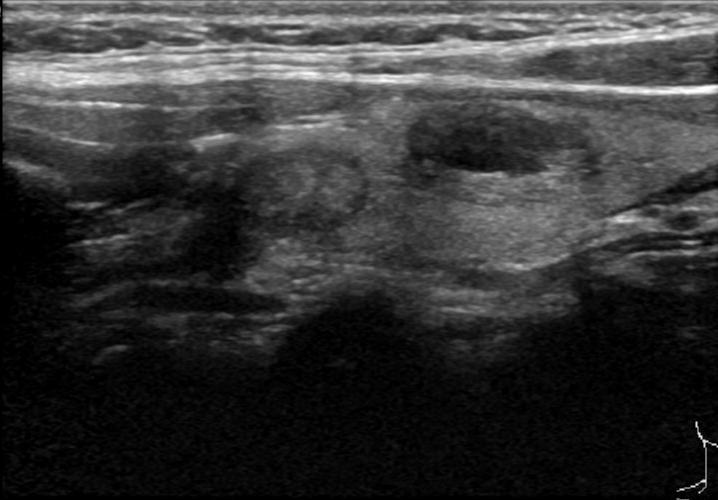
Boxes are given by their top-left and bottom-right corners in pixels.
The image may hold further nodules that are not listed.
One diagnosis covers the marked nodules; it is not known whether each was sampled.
Thyroid sonogram, B-mode.
Finding: Two nodules are marked, from left to right: (220,135) to (376,244); (401,87) to (594,194).
Outcome: Malignant, recorded for the image as a whole.